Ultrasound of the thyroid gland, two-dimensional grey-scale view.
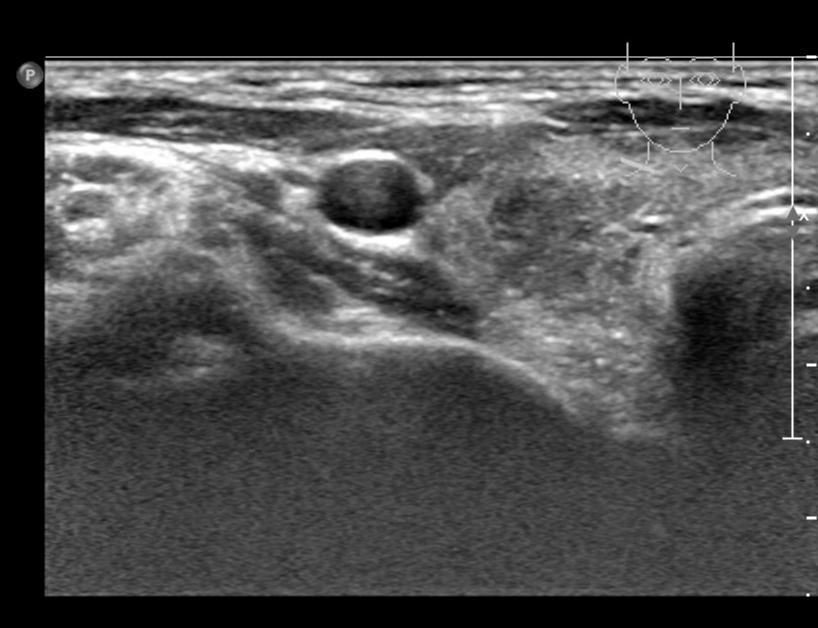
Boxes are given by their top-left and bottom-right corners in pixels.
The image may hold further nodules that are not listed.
At (485,157) to (607,309) there is a thyroid nodule that proved malignant on biopsy. It spans about a sixth of the image width.